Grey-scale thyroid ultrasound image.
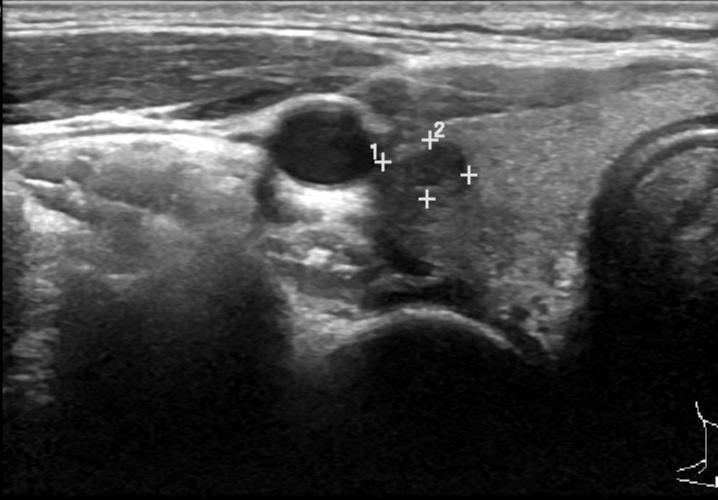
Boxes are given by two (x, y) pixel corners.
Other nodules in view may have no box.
Finding: Thyroid nodule at (387, 143)-(477, 201).
Outcome: Benign nodule.